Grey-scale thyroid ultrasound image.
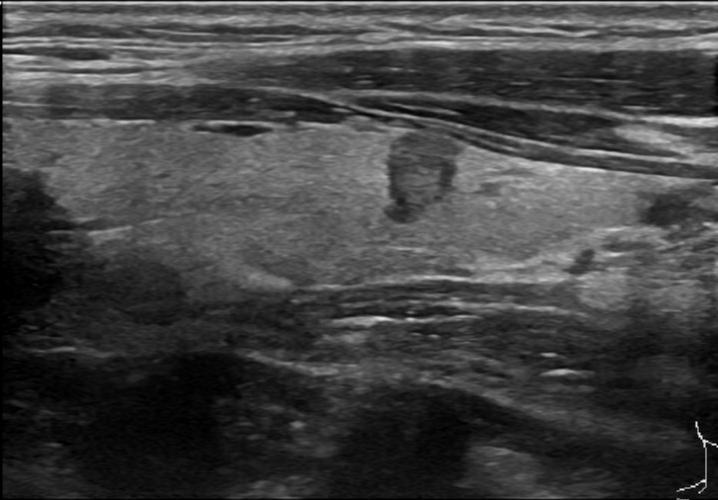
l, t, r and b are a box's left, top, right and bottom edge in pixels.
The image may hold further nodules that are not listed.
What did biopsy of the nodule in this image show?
Malignant.
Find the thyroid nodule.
At (l=374, t=119, r=466, b=231).